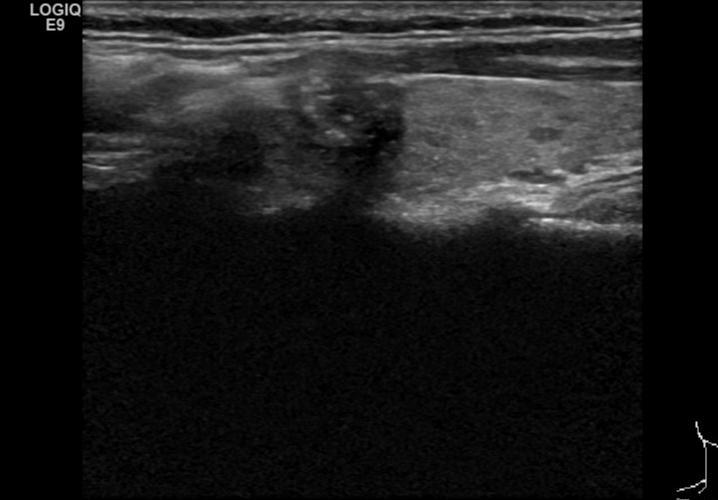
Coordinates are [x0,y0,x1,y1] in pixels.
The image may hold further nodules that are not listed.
B-mode thyroid ultrasound.
A malignant thyroid nodule, confirmed by biopsy, at [274,55,417,162].